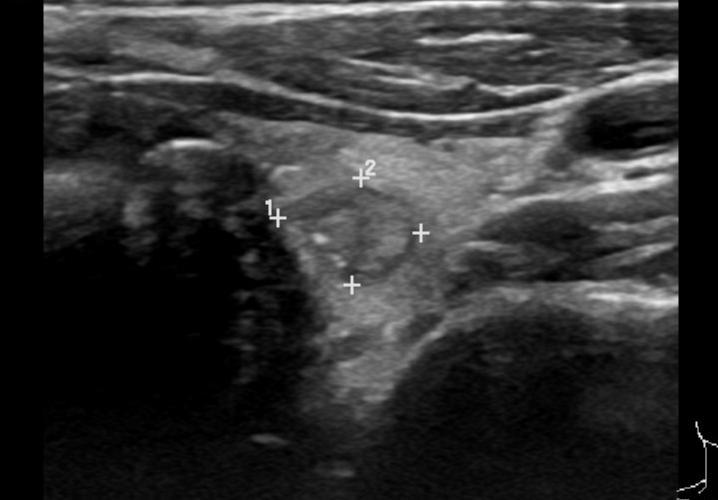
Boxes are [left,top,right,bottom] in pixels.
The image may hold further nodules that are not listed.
B-mode thyroid ultrasound.
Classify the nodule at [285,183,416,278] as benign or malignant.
Biopsy showed a malignant nodule.